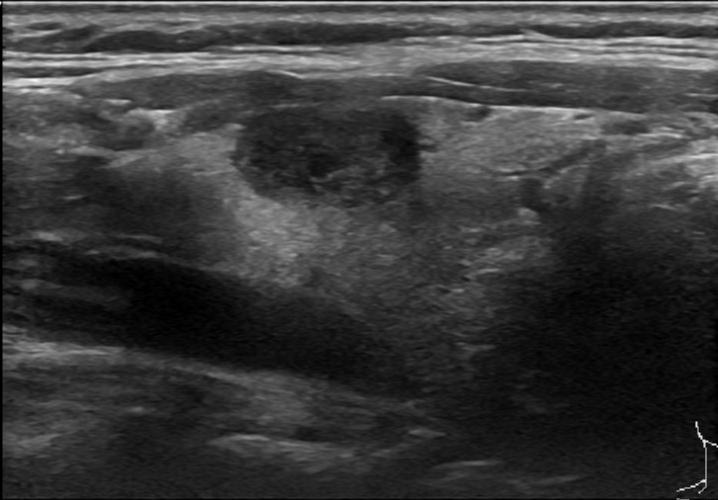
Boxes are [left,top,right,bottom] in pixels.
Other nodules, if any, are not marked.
Still image from a thyroid ultrasound examination.
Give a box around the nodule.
At [223,95,421,216].
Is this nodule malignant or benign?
Malignant on biopsy.